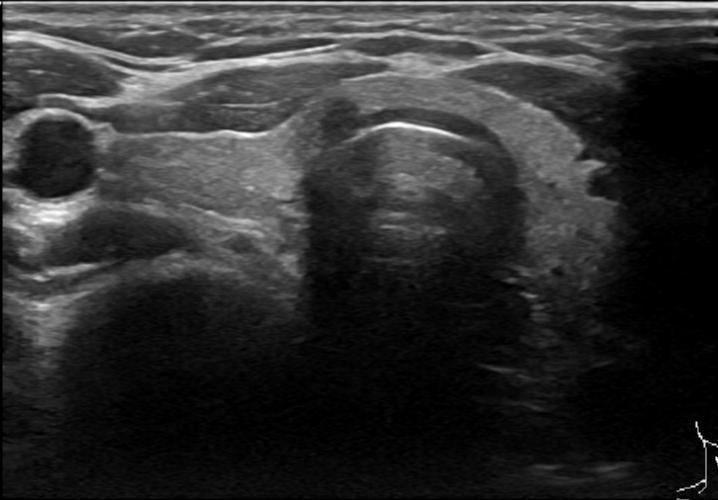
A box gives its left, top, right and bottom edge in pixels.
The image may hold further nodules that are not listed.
Still image from a thyroid ultrasound examination.
Thyroid nodule at [312, 98, 365, 145]. Malignant on biopsy.